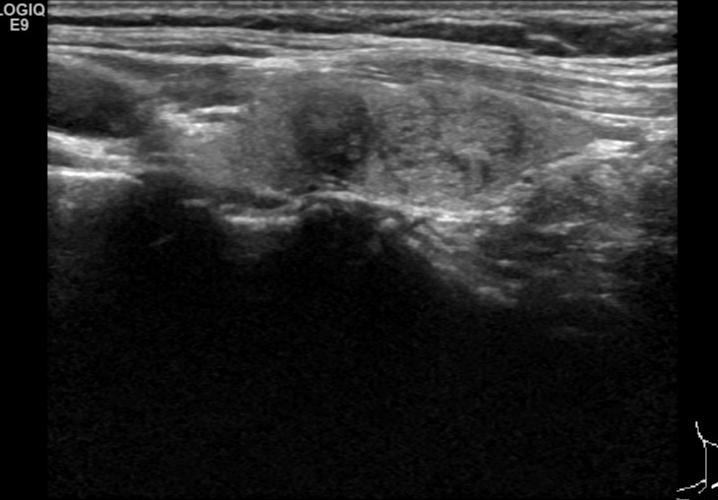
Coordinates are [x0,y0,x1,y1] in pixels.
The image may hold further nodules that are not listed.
B-mode ultrasound of the thyroid.
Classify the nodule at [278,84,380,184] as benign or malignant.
Benign on biopsy.